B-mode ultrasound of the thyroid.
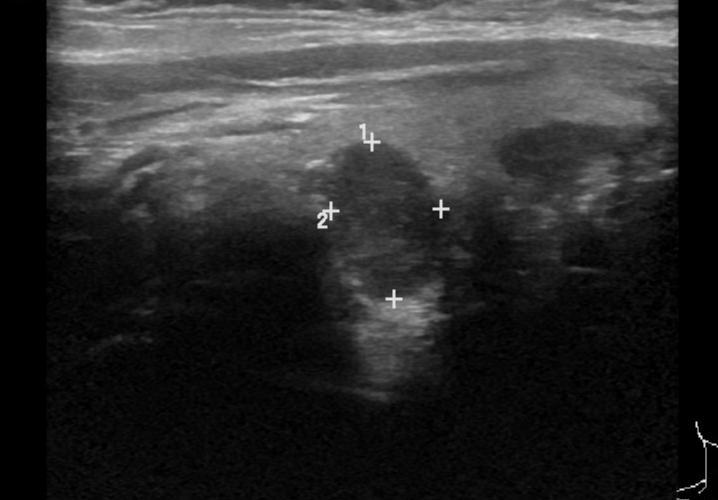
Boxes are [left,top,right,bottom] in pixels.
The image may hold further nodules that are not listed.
Finding: Thyroid nodule at [317,138,444,308].
Outcome: Malignant nodule.